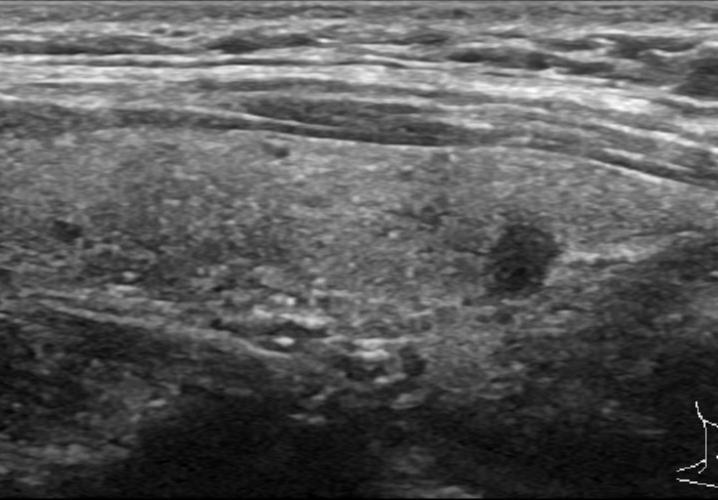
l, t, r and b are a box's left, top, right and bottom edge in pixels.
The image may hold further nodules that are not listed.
Still image from a thyroid ultrasound examination.
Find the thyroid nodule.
(l=476, t=212, r=566, b=315)
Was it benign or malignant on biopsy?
Biopsy showed a malignant nodule.